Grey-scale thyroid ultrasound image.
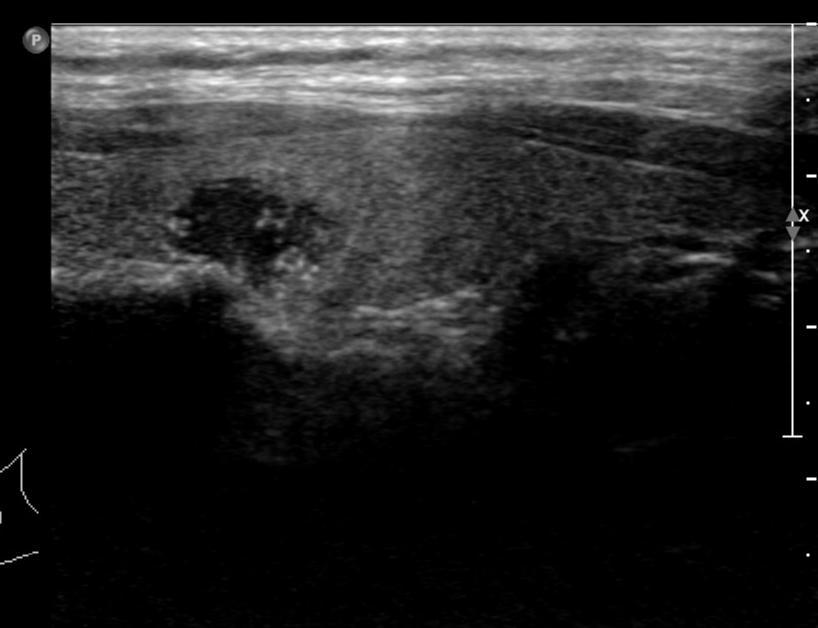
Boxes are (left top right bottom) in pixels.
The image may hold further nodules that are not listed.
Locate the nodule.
At (158 169 338 291).
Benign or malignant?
Malignant on biopsy.